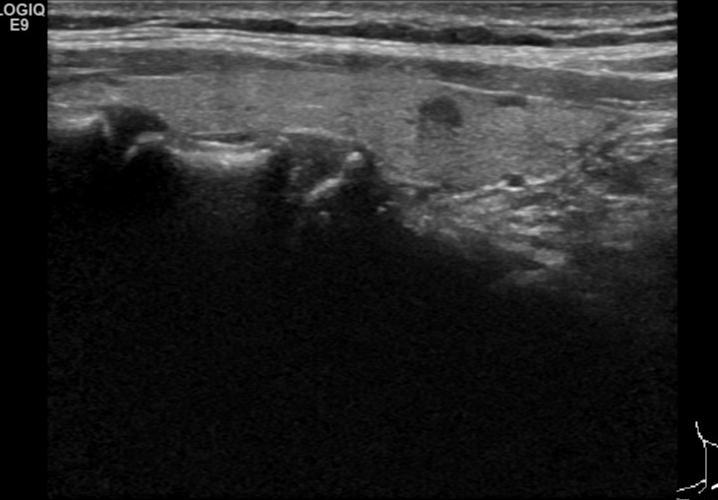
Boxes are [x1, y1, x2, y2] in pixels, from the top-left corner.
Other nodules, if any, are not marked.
B-mode ultrasound of the thyroid.
A thyroid nodule occupies [409, 89, 468, 142]. Biopsy showed it to be benign.